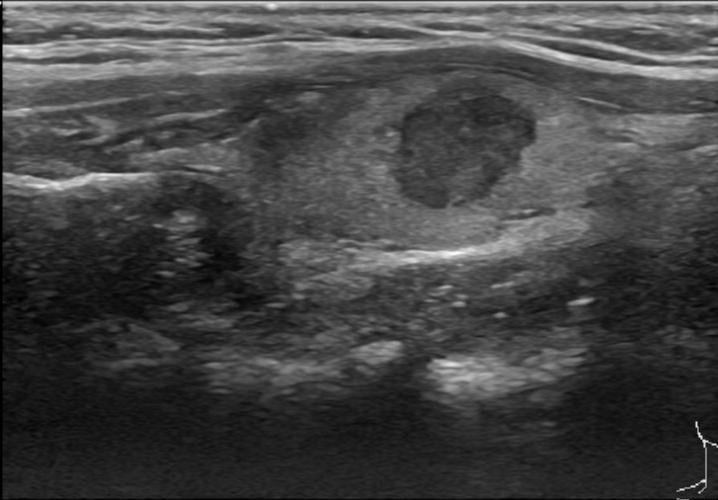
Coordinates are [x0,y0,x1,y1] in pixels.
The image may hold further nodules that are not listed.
Ultrasound of the thyroid gland, two-dimensional grey-scale view.
Thyroid nodule at [382,62,541,217]. Its width is about a fifth of the image's. The biopsy-confirmed diagnosis is malignant.